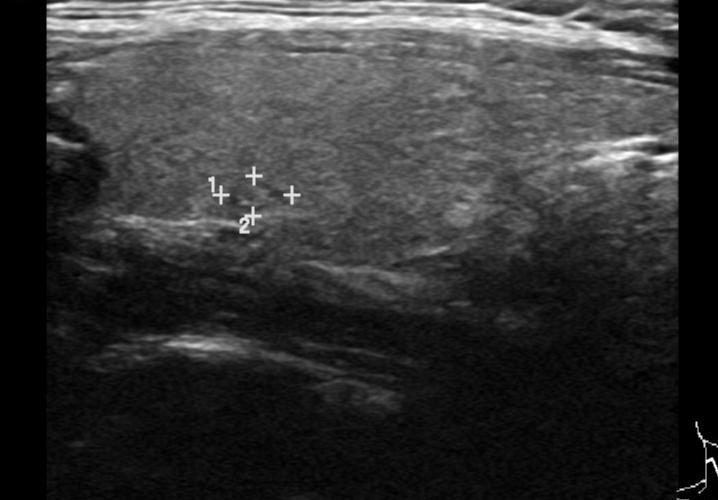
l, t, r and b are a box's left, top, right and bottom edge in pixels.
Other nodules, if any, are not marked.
Ultrasound of the thyroid gland, two-dimensional grey-scale view.
Benign nodule (biopsy-confirmed): (l=223, t=179, r=290, b=214).